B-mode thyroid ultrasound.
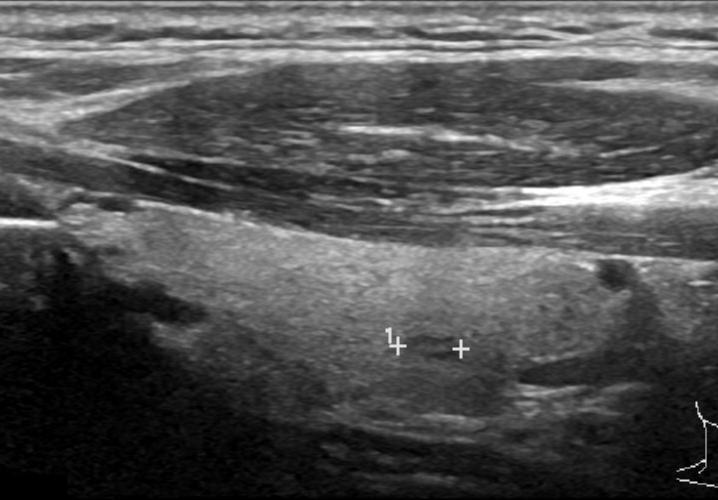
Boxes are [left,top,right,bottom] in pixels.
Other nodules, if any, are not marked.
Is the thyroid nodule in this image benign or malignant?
Benign.
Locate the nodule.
The nodule is at [403,331,458,364].